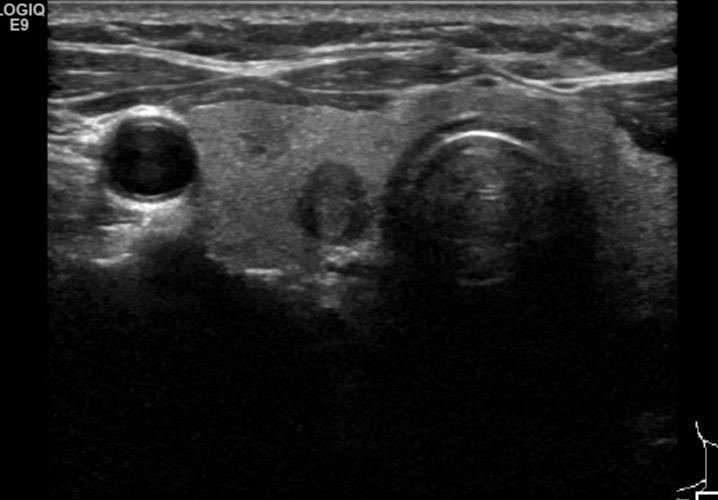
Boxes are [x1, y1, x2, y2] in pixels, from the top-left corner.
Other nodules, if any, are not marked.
B-mode ultrasound of the thyroid.
Location: [287, 152, 374, 256]
Pathology: malignant